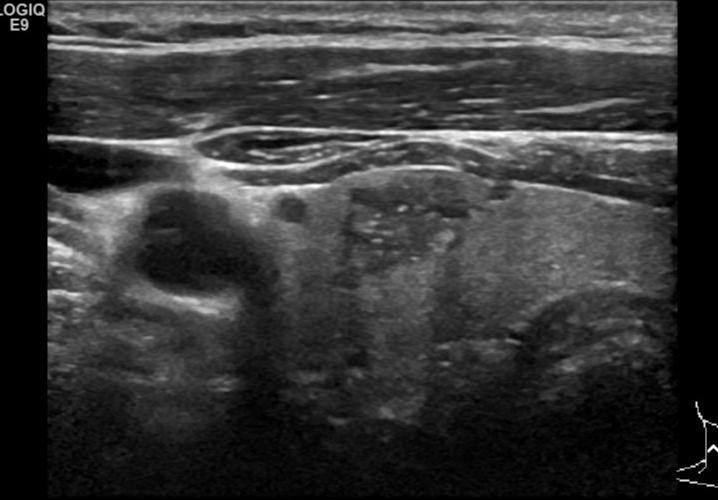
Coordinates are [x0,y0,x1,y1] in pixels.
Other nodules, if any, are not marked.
Ultrasound of the thyroid gland, two-dimensional grey-scale view.
biopsy: malignant
nodule box: [333,170,482,275]